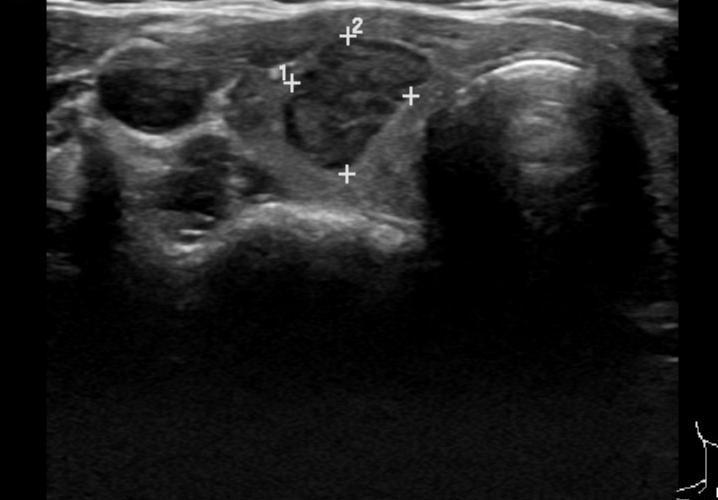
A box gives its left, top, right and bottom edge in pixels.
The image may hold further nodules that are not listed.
Thyroid sonogram, B-mode.
nodule box: [280, 35, 436, 179]
biopsy: malignant